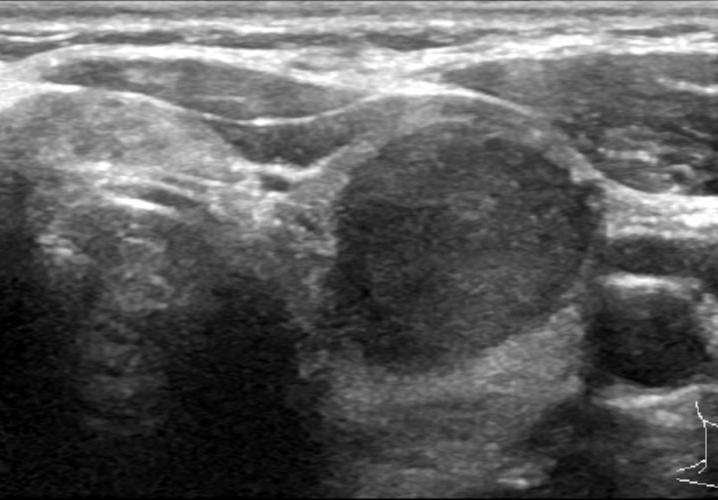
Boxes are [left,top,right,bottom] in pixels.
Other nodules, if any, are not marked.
Thyroid sonogram, B-mode.
A thyroid nodule is seen at [317,110,603,383]. Biopsy confirmed a malignant nodule.